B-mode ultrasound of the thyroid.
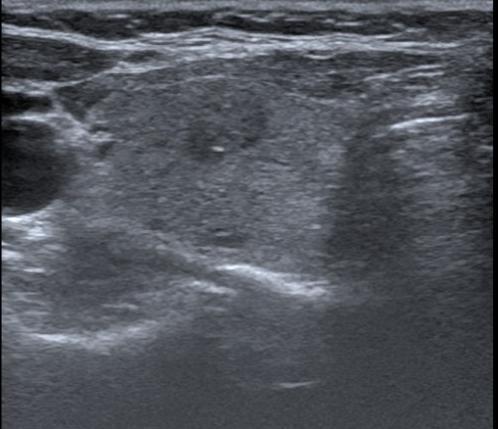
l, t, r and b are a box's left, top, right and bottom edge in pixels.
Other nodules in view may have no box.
biopsy: benign
nodule box: (l=178, t=77, r=281, b=167)